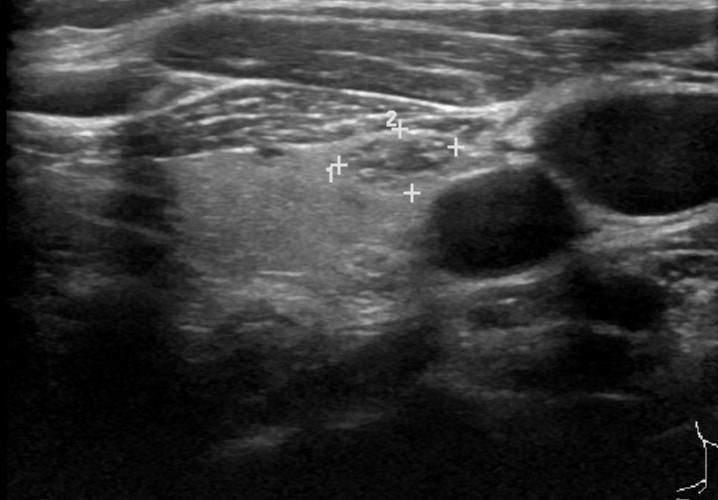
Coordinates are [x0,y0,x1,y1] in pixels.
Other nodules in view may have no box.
Neck ultrasound showing the thyroid, grey scale.
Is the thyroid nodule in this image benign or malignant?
Biopsy showed a benign nodule.
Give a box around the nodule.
At [342,127,454,184].